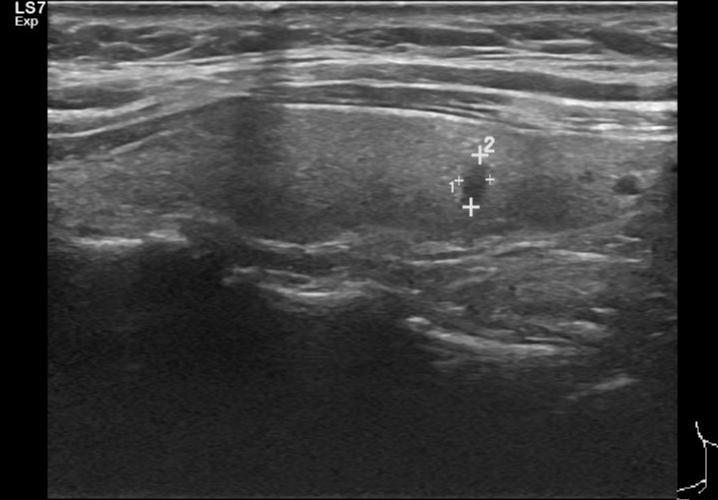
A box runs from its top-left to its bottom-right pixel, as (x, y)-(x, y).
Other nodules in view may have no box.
Still image from a thyroid ultrasound examination.
nodule box: (458, 154)-(492, 213)
biopsy: malignant